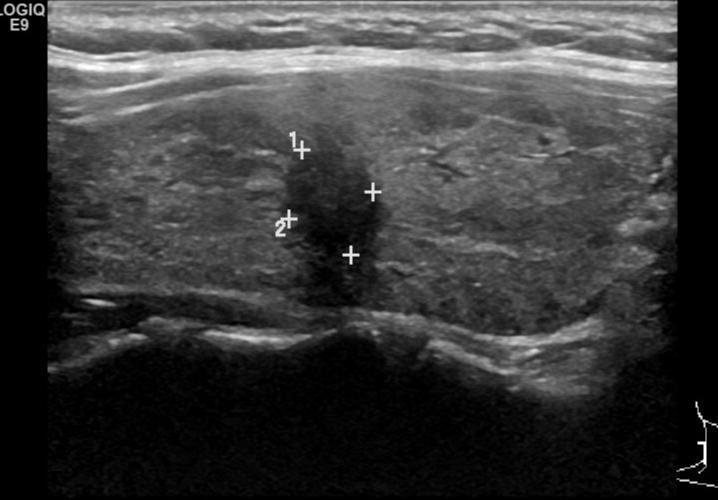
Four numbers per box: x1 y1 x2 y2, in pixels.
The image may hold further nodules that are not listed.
Neck ultrasound showing the thyroid, grey scale.
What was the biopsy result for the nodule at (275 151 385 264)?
Malignant.